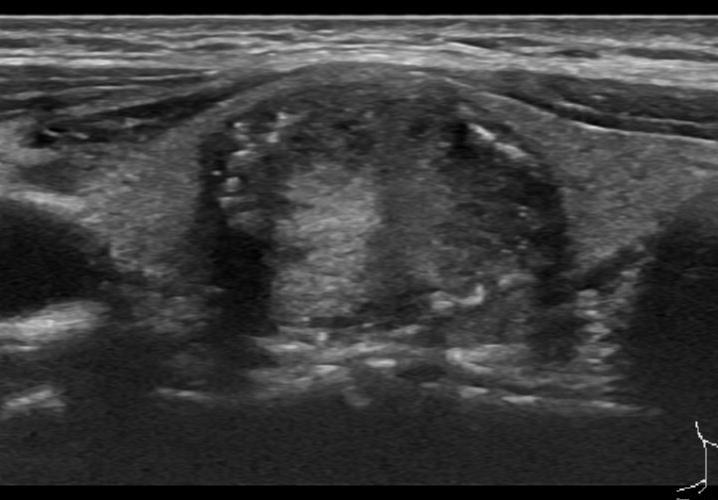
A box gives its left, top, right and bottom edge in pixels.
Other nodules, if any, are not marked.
Ultrasound of the thyroid gland, two-dimensional grey-scale view.
Thyroid nodule at [188, 78, 570, 349]. The biopsy-confirmed diagnosis is malignant.